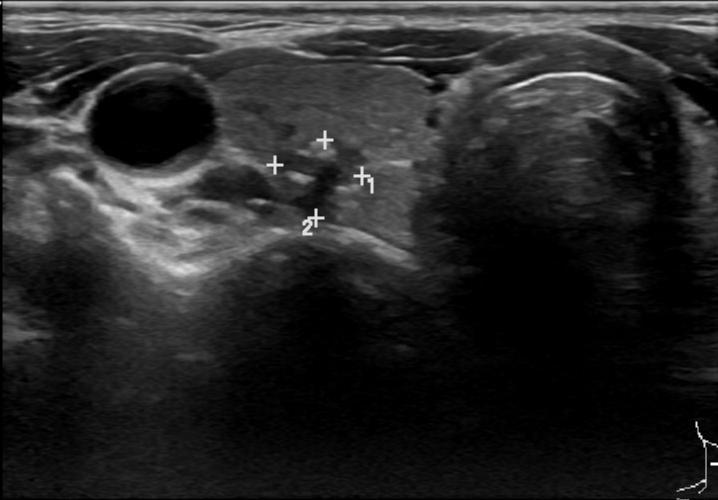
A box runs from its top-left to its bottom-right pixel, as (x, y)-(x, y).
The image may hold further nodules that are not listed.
Neck ultrasound showing the thyroid, grey scale.
FINDINGS
A thyroid nodule occupies (281, 137)-(364, 213).
BIOPSY
Malignant.